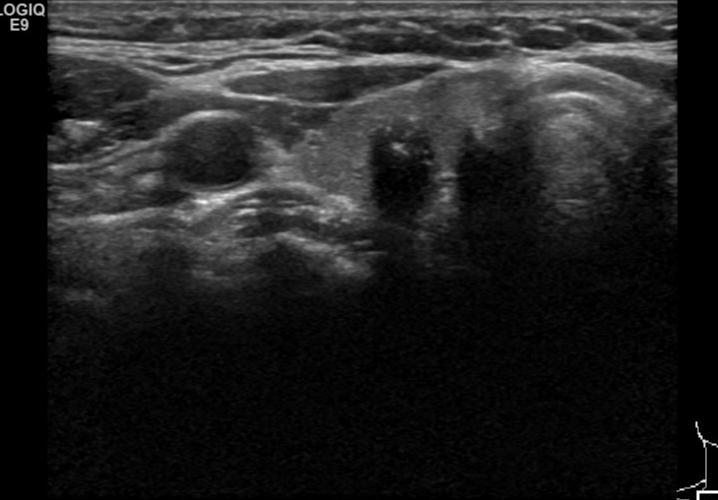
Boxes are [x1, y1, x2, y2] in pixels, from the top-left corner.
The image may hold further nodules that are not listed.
B-mode ultrasound of the thyroid.
Biopsy-proven malignant nodule at [353, 111, 444, 216].